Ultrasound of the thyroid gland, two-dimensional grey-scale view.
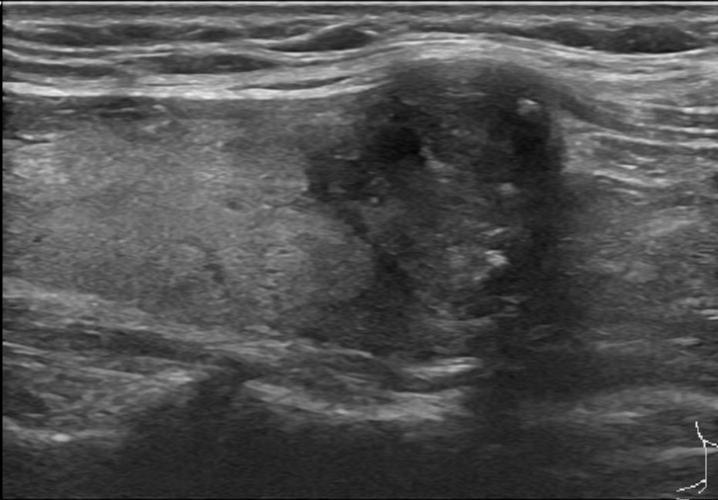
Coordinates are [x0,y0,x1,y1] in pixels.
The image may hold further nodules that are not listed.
nodule box: [302,62,571,314]
biopsy: malignant